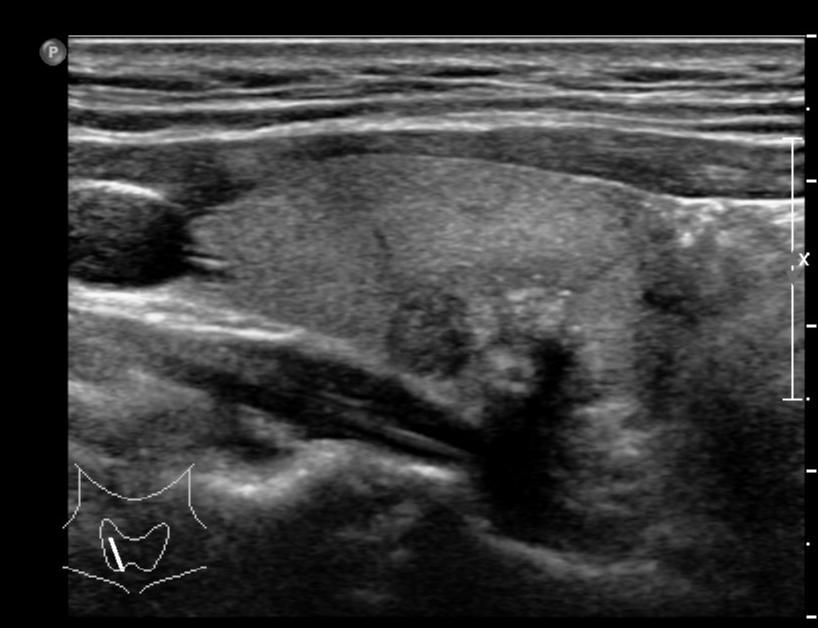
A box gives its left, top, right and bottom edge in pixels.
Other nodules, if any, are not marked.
Ultrasound of the thyroid gland, two-dimensional grey-scale view.
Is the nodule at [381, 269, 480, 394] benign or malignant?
Malignant.